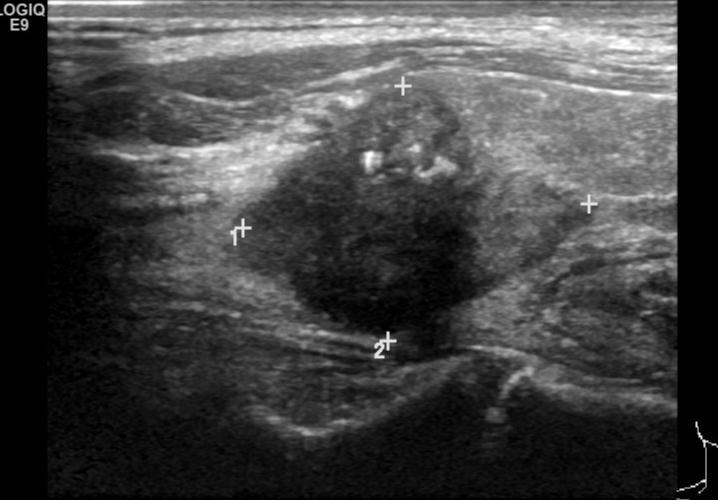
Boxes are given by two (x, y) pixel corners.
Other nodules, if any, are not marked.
B-mode ultrasound of the thyroid.
Malignant nodule (biopsy-confirmed): (242, 79)-(585, 345).